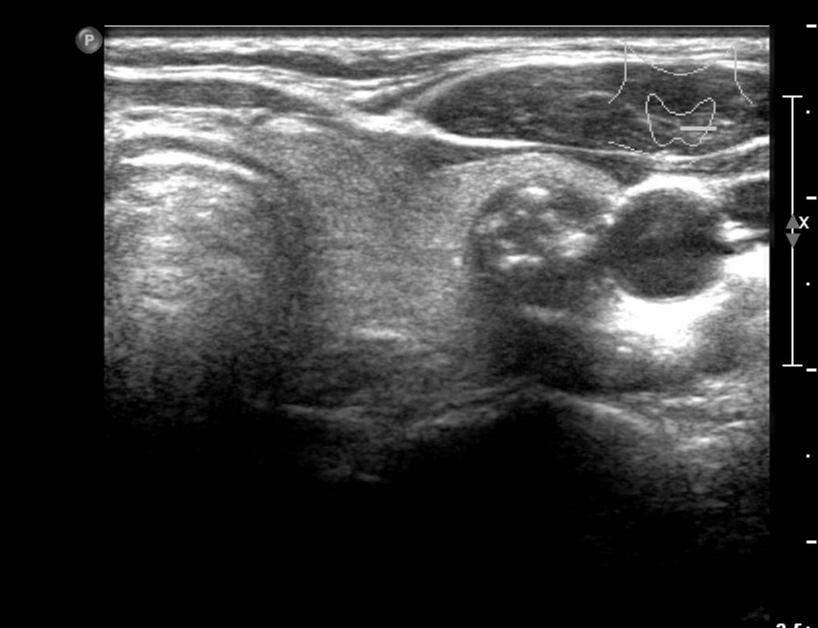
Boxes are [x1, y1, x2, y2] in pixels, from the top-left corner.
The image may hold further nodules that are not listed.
B-mode thyroid ultrasound.
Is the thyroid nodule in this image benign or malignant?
Malignant.
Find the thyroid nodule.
[459, 161, 617, 325]